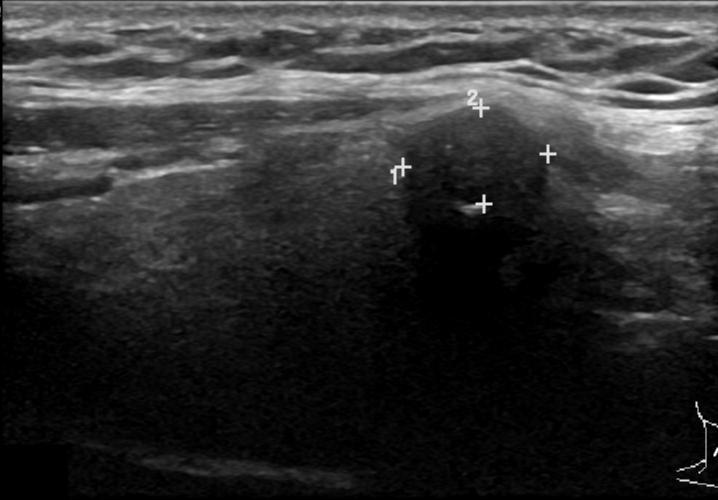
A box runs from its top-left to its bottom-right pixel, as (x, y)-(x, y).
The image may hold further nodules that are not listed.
B-mode ultrasound of the thyroid.
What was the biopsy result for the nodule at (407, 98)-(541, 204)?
It was malignant on biopsy.